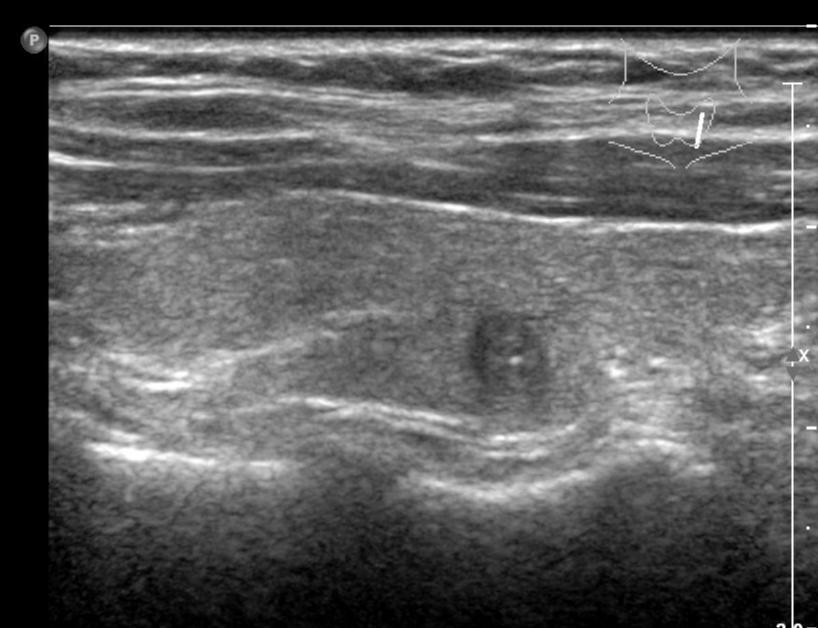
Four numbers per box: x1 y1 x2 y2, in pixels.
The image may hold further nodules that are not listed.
Neck ultrasound showing the thyroid, grey scale.
Ultrasound: A thyroid nodule occupies (463 305 563 407).
Biopsy: Malignant.